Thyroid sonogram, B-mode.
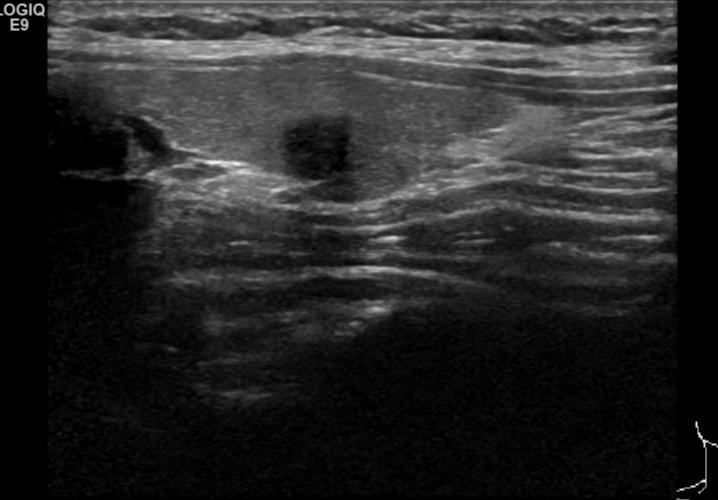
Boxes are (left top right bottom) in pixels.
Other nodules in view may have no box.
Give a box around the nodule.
The nodule is at (273 105 366 202).
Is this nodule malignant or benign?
Biopsy showed a malignant nodule.